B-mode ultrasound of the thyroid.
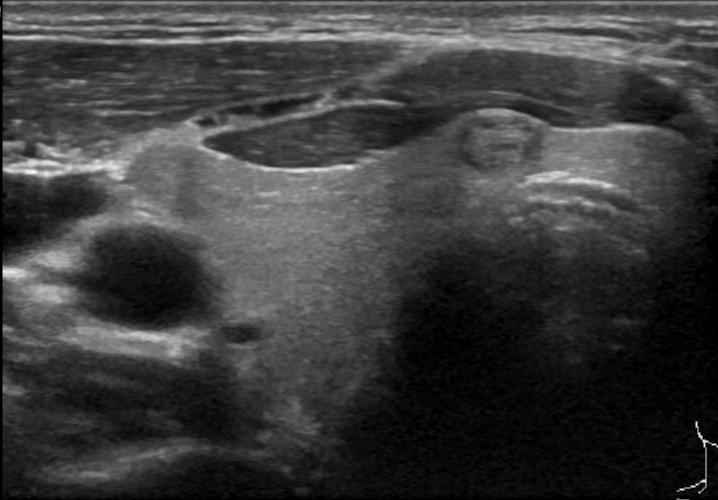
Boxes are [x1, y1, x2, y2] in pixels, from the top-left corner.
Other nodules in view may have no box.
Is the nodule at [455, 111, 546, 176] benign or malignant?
Benign.